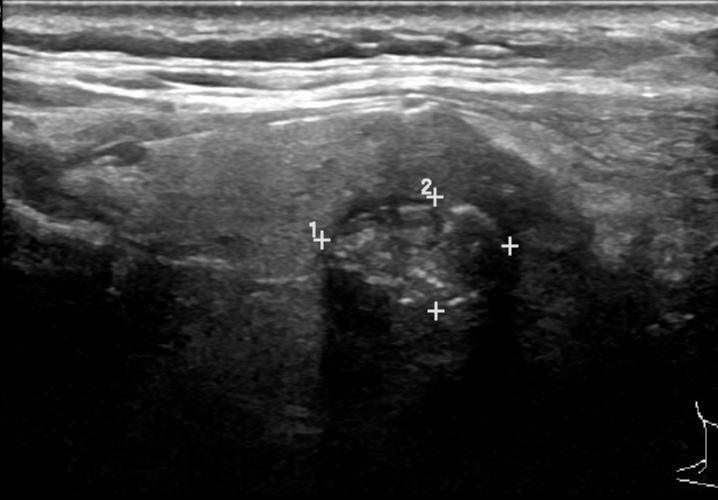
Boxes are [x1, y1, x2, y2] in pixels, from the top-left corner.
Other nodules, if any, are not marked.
Ultrasound of the thyroid gland, two-dimensional grey-scale view.
nodule box: [325, 194, 498, 310]
biopsy: malignant